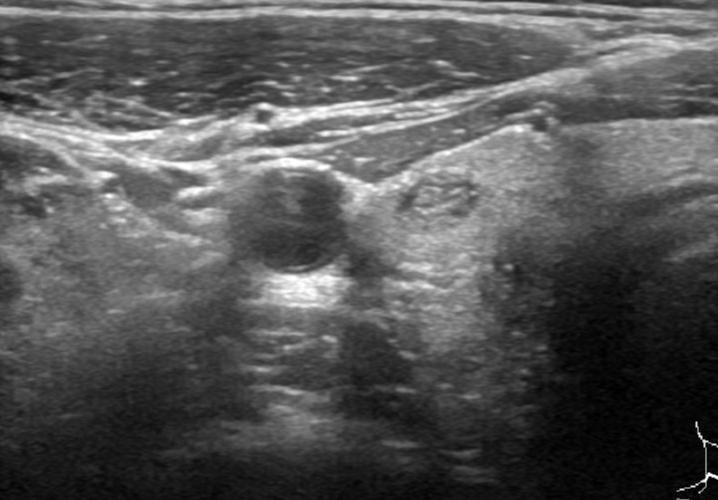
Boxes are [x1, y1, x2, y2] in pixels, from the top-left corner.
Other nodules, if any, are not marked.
Ultrasound of the thyroid gland, two-dimensional grey-scale view.
{"nodules": [{"box": [384, 164, 496, 234]}], "biopsy": "malignant"}